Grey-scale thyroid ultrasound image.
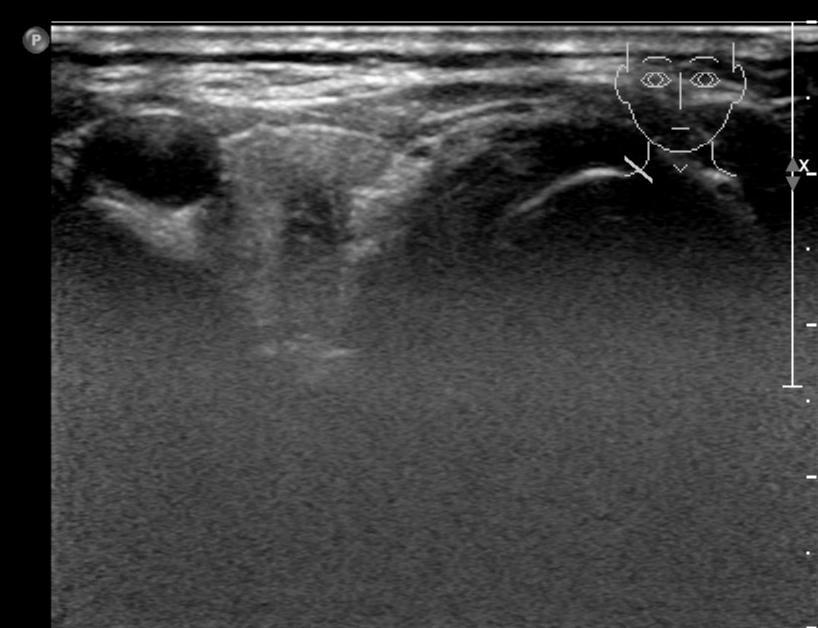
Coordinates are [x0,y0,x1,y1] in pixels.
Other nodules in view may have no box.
{"nodules": [{"box": [276,166,353,264]}], "biopsy": "malignant"}